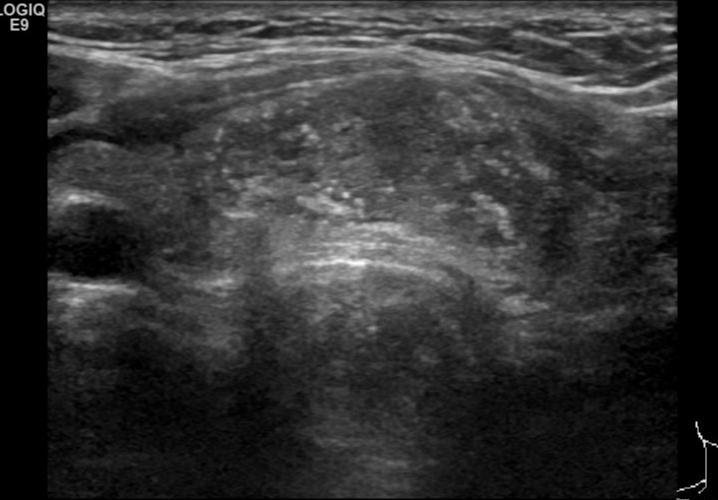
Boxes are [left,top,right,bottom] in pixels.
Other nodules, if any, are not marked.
Grey-scale thyroid ultrasound image.
biopsy: malignant
nodule box: [200,71,553,261]